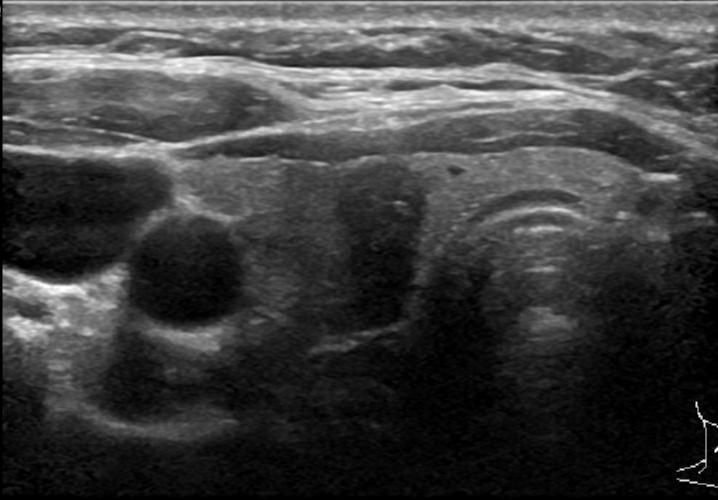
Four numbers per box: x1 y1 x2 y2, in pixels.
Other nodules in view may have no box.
B-mode thyroid ultrasound.
Malignant nodule (biopsy-confirmed): (329 147 437 263).